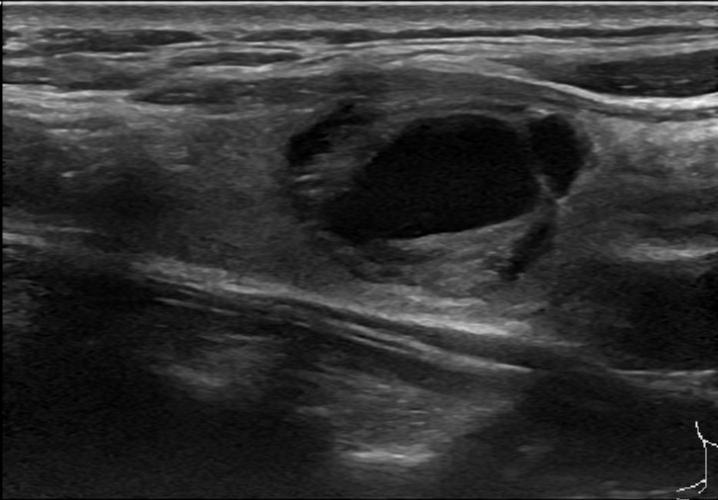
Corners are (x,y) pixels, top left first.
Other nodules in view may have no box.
Ultrasound of the thyroid gland, two-dimensional grey-scale view.
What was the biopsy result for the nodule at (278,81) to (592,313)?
Benign.